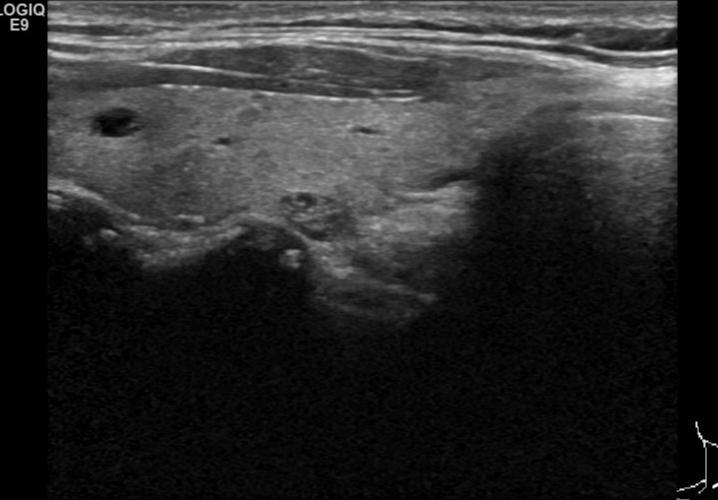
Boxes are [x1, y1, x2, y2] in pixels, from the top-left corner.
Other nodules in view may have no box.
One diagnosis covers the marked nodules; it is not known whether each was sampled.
Grey-scale thyroid ultrasound image.
There are two marked nodules: [78, 103, 146, 146]; [272, 177, 353, 247] (left to right). Recorded diagnosis for the nodules together: benign.